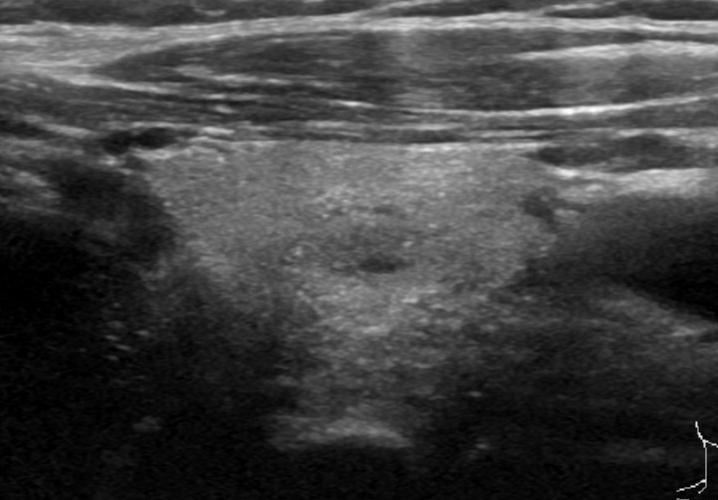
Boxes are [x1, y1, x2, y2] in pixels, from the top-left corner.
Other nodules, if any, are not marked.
B-mode ultrasound of the thyroid.
Findings: The nodule is at [268, 188, 468, 328]. It spans about a quarter of the image width.
Pathology: Benign nodule.